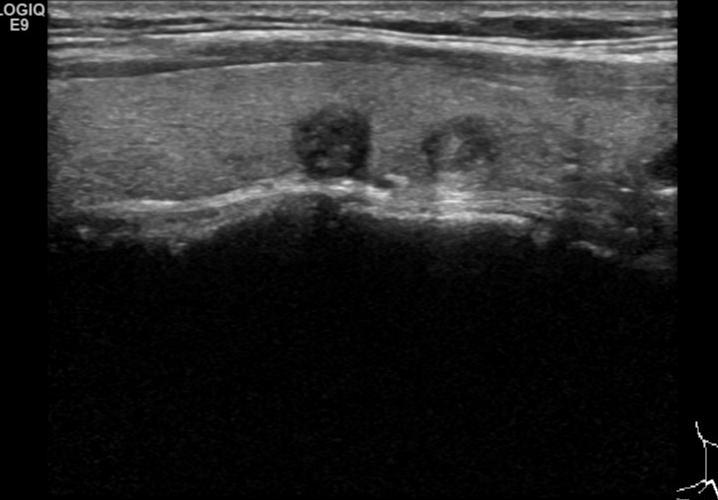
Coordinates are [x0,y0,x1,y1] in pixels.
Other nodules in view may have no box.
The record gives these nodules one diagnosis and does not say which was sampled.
This is a B-mode ultrasound image of the thyroid gland.
Finding: Two nodules, left to right, at [285,94,380,188]; [420,109,508,189].
Outcome: Malignant (one diagnosis for the nodules together).